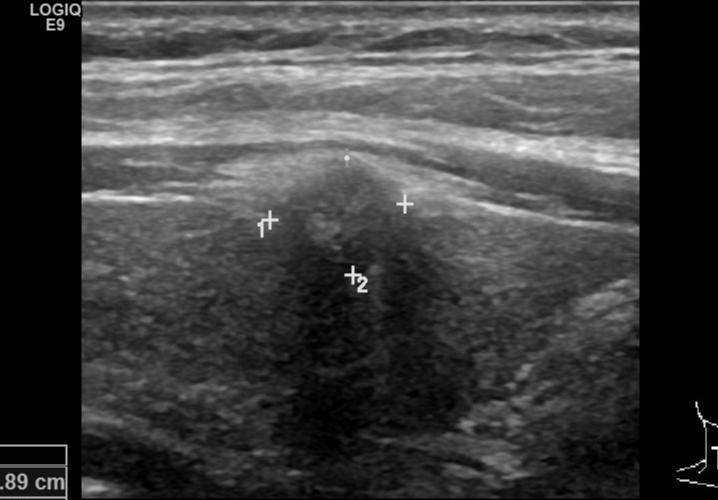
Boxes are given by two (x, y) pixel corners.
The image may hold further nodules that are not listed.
Still image from a thyroid ultrasound examination.
biopsy: malignant
nodule box: (272, 159)-(398, 271)